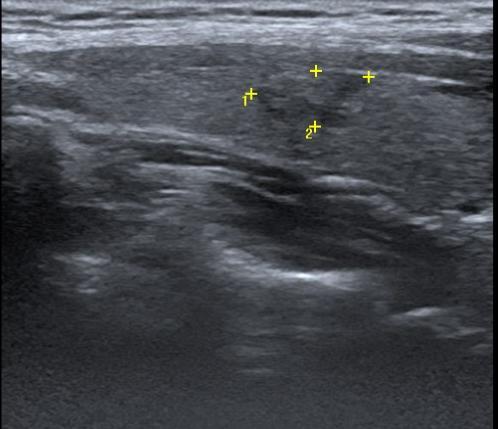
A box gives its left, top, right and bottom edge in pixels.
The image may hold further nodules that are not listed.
Still image from a thyroid ultrasound examination.
Ultrasound: There is a thyroid nodule at [253, 67, 364, 124]. Its width is about a fifth of the image's.
Biopsy: Malignant nodule.